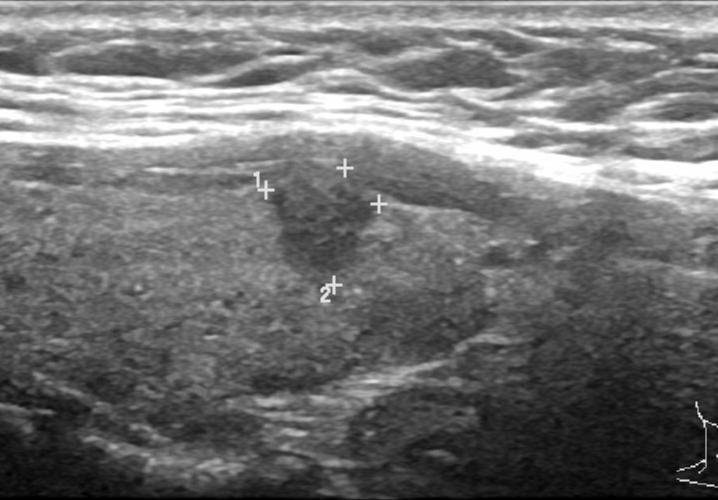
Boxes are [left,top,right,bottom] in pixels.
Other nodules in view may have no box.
Grey-scale thyroid ultrasound image.
At [272,157,372,281] there is a thyroid nodule that proved malignant on biopsy. It spans about an eighth of the image width.